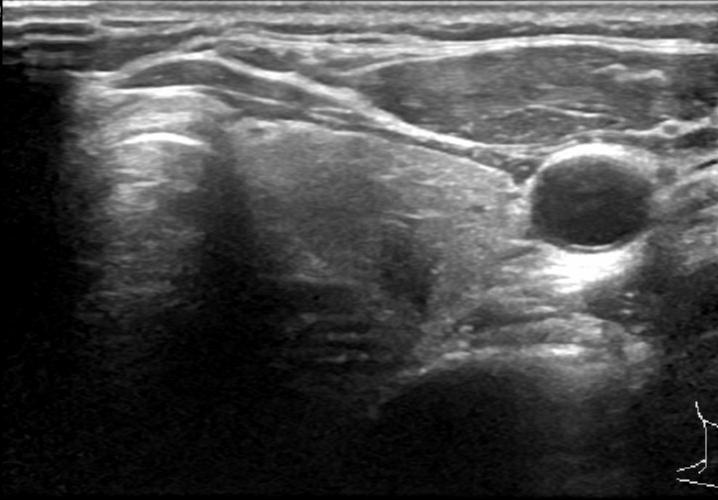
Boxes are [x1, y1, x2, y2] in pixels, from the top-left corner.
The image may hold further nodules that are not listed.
Still image from a thyroid ultrasound examination.
Biopsy-proven malignant nodule at [365, 220, 450, 323].